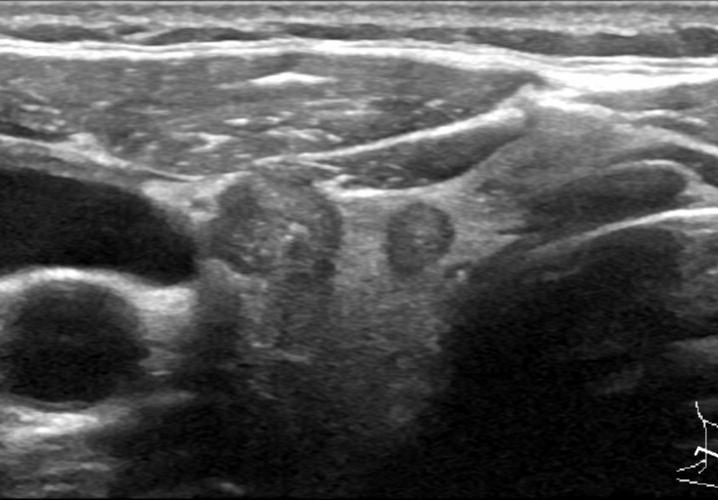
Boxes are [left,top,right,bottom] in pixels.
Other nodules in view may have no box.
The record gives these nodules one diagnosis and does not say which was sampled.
Grey-scale thyroid ultrasound image.
FINDINGS
Two nodules are marked, from left to right: [188,156,350,296]; [377,190,454,290].
DIAGNOSIS
Malignant (one diagnosis for the nodules together).